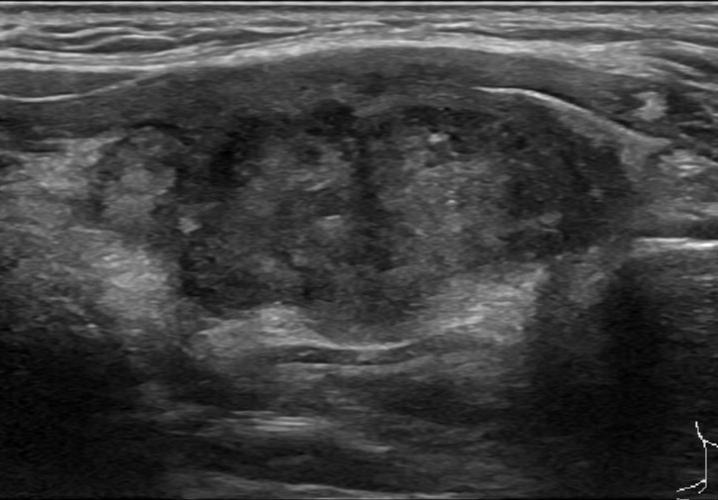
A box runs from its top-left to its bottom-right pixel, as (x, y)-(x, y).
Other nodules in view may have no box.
Still image from a thyroid ultrasound examination.
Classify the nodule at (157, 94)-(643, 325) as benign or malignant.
Malignant.